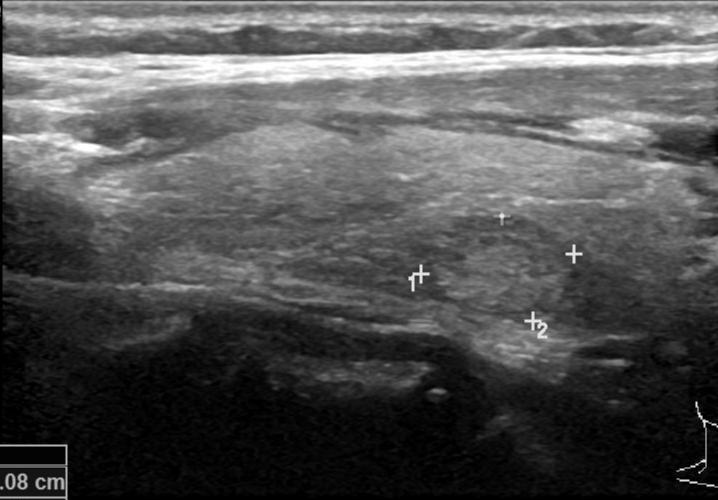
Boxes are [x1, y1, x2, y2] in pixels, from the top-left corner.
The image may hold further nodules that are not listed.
Grey-scale thyroid ultrasound image.
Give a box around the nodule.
The nodule is at [418, 212, 561, 324].
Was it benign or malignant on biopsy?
It was benign on biopsy.